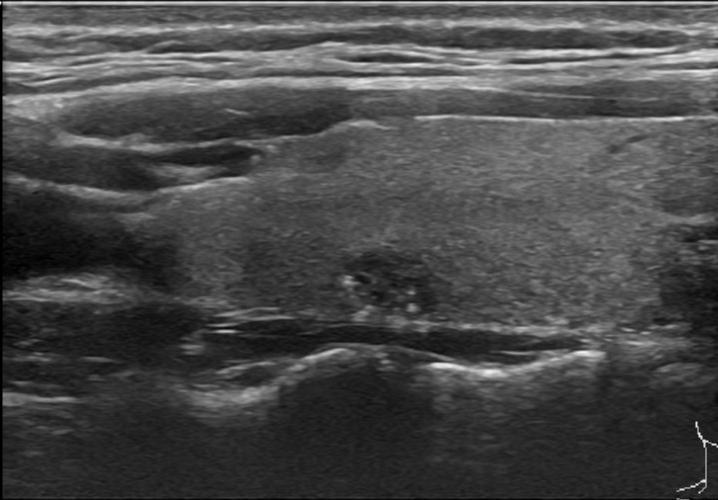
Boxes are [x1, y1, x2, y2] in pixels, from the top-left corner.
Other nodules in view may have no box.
This is a B-mode ultrasound image of the thyroid gland.
A thyroid nodule is seen at [338, 236, 442, 320]. Biopsy showed it to be malignant.